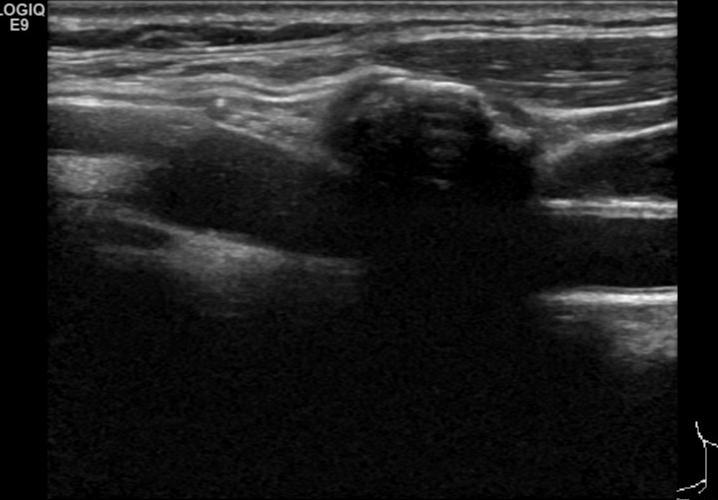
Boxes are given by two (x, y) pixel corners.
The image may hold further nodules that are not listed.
Still image from a thyroid ultrasound examination.
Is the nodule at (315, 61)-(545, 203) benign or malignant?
It was malignant on biopsy.